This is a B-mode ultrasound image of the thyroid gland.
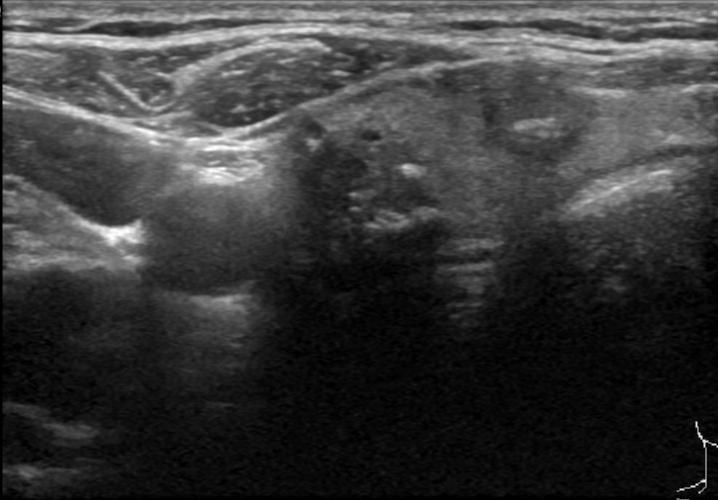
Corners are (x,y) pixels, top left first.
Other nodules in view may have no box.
A thyroid nodule occupies (482,62) to (601,167). Biopsy result: malignant.